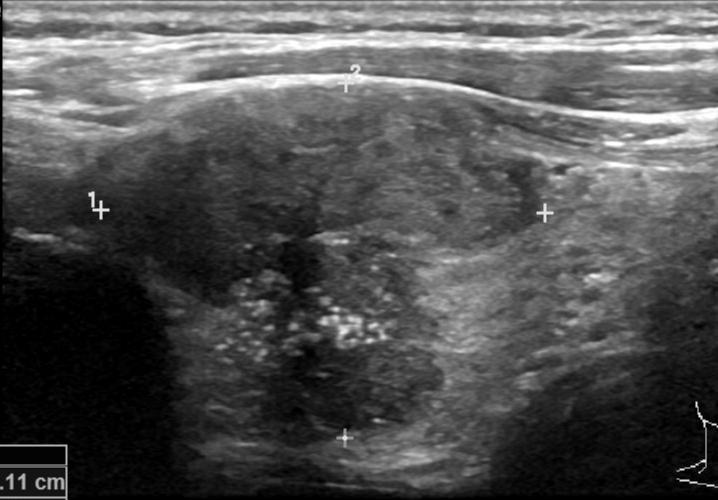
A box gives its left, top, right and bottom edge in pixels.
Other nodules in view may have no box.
B-mode ultrasound of the thyroid.
nodule box: [102, 83, 535, 441]
biopsy: malignant